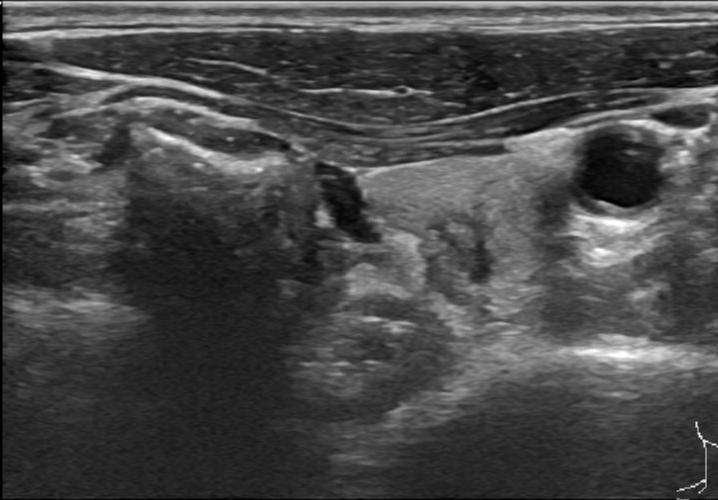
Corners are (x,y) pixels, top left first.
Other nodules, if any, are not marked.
Ultrasound of the thyroid gland, two-dimensional grey-scale view.
Malignant nodule (biopsy-confirmed): (419,203) to (502,311).